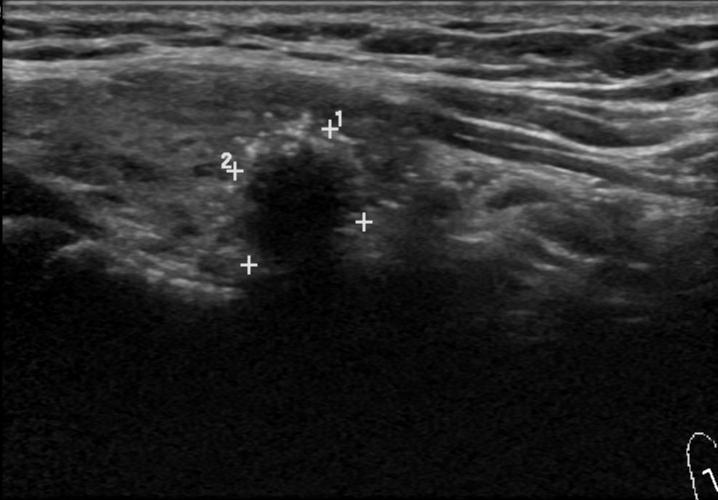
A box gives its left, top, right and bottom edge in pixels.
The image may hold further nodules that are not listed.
Still image from a thyroid ultrasound examination.
A thyroid nodule occupies [233, 118, 355, 254]. Biopsy result: malignant.